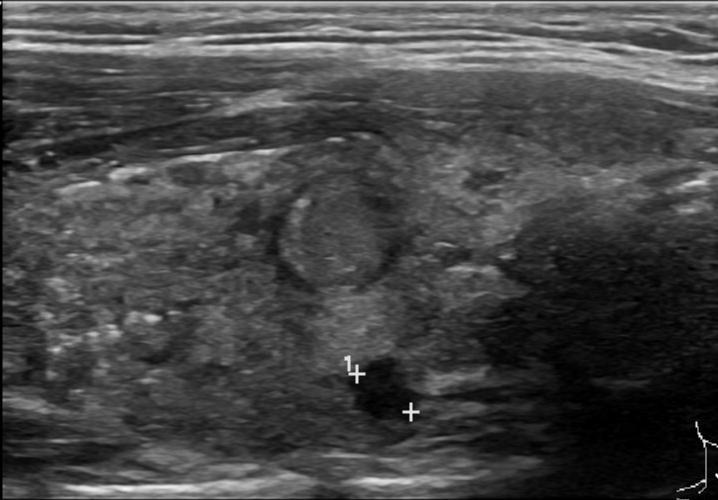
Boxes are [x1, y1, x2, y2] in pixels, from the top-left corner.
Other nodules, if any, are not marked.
Still image from a thyroid ultrasound examination.
A nodule lies at [361, 353, 412, 428]. Biopsy confirmed a benign nodule.